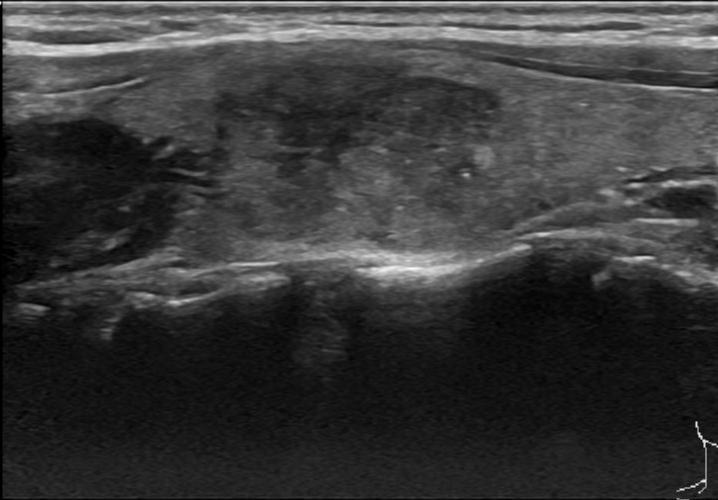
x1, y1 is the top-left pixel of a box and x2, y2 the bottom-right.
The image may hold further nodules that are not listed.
B-mode ultrasound of the thyroid.
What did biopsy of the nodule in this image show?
Malignant.
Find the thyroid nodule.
(x1=192 y1=57 x2=511 y2=240)